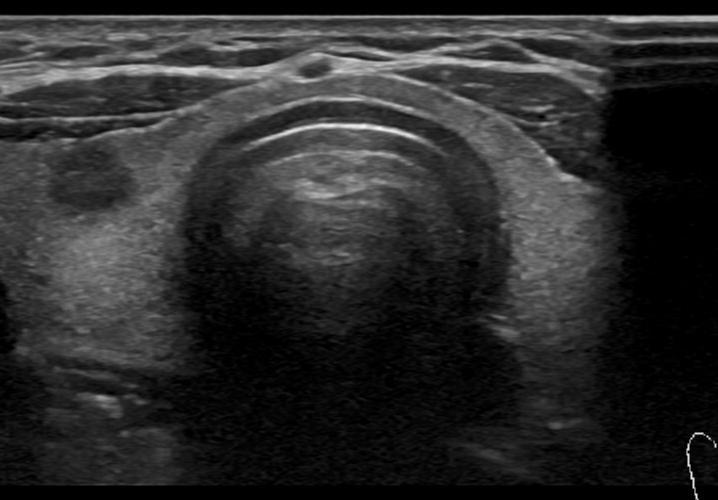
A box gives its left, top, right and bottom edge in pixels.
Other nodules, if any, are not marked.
Grey-scale thyroid ultrasound image.
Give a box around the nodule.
At [46, 138, 140, 226].
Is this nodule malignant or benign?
Biopsy showed a malignant nodule.